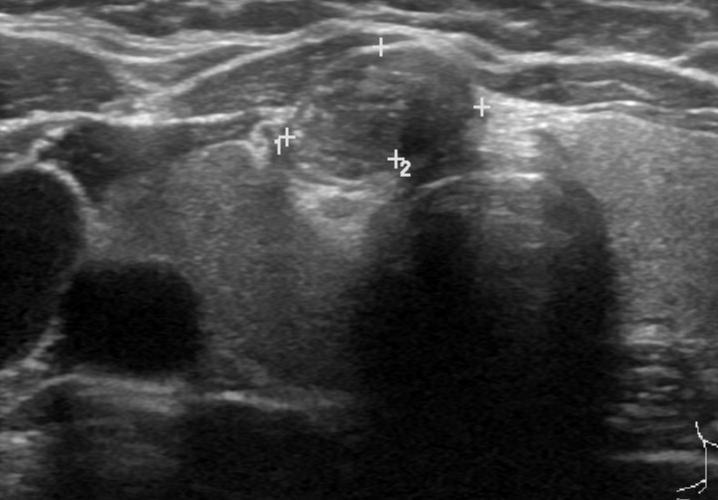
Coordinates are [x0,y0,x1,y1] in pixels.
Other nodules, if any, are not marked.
Ultrasound of the thyroid gland, two-dimensional grey-scale view.
Findings: A thyroid nodule is seen at [289,48,479,171].
Pathology: Malignant.